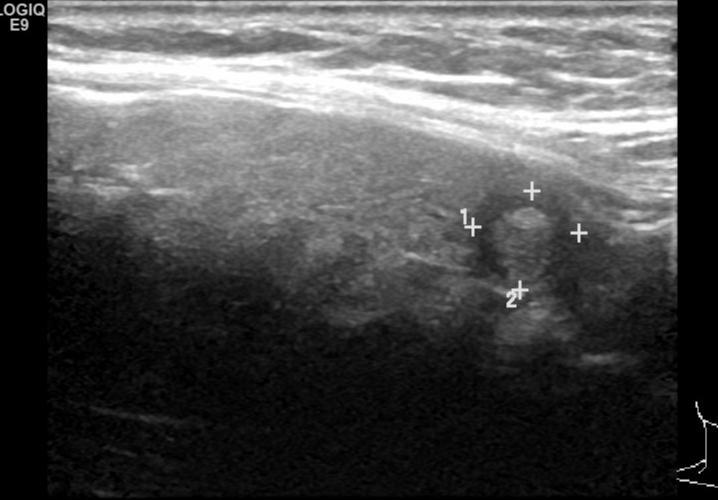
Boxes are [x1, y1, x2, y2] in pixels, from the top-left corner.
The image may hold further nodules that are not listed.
Thyroid sonogram, B-mode.
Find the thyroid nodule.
The nodule is at [480, 190, 570, 290].
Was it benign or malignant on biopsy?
Biopsy showed a malignant nodule.